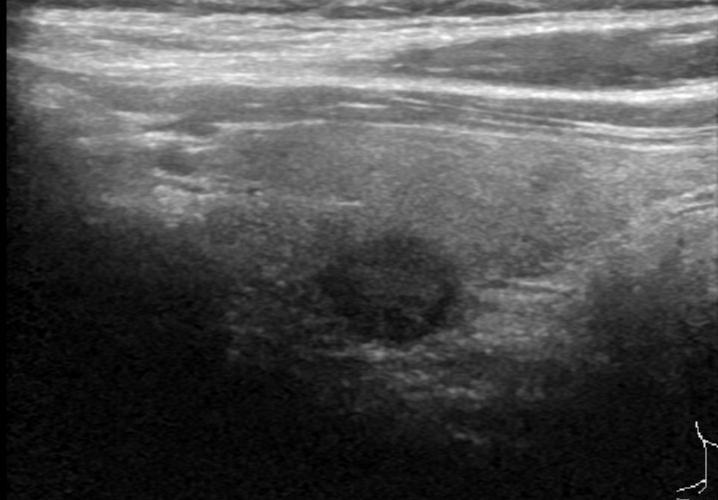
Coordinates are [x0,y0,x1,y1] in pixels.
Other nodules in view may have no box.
Thyroid sonogram, B-mode.
At [302,212,465,347] there is a thyroid nodule that proved malignant on biopsy.